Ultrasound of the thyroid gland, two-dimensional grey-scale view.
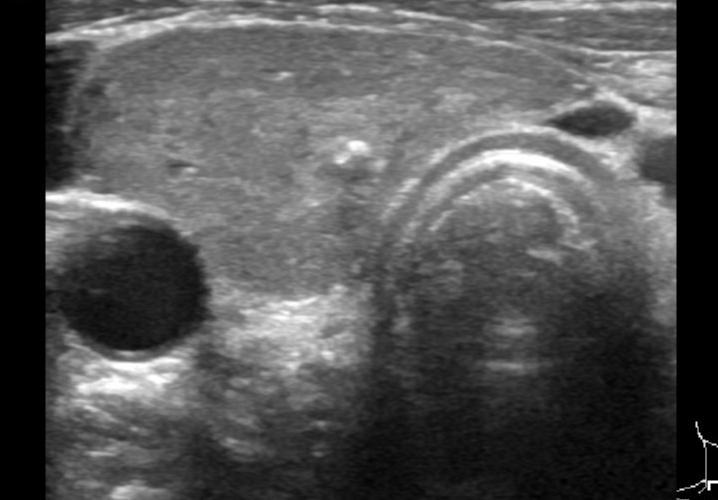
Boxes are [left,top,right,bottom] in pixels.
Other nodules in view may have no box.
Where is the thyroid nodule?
The nodule is at [533,85,643,154].
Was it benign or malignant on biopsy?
Benign on biopsy.